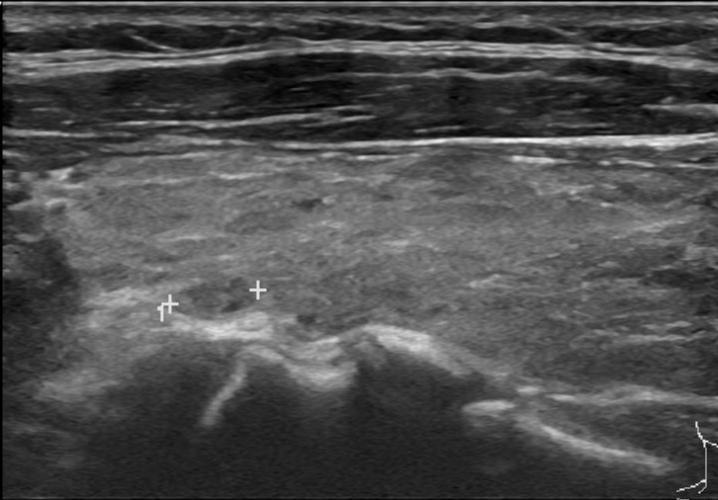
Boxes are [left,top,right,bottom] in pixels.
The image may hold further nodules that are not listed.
This is a B-mode ultrasound image of the thyroid gland.
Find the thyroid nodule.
The nodule is at [171,275,254,329].
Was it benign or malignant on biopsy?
It was benign on biopsy.